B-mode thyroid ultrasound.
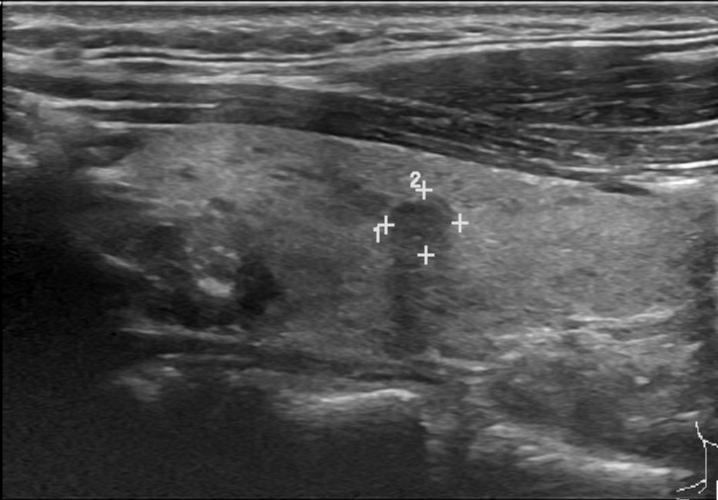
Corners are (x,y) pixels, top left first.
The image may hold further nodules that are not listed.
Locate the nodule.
At (384,191) to (456,248).
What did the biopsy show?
It was malignant on biopsy.